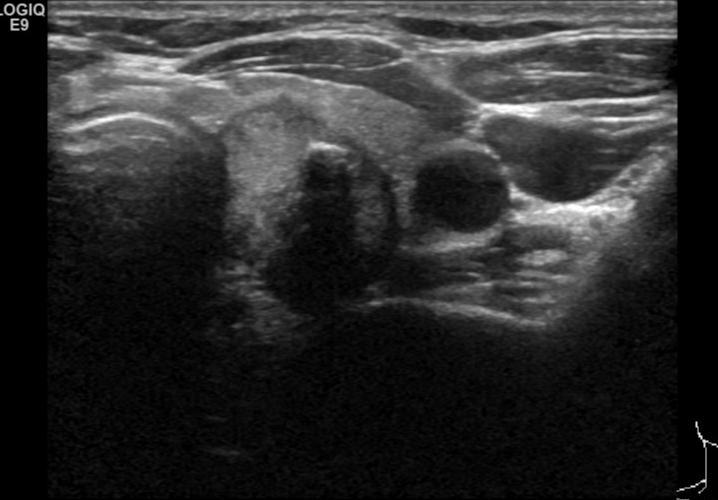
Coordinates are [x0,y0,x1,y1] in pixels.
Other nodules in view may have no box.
Grey-scale thyroid ultrasound image.
Malignant nodule (biopsy-confirmed): [210,94,410,328].